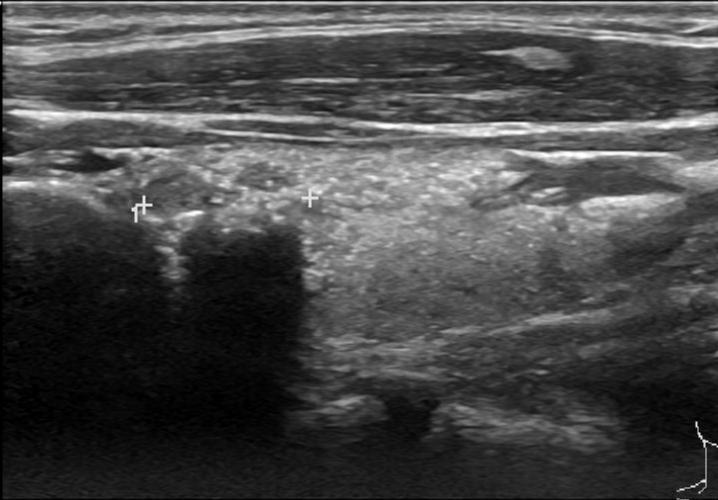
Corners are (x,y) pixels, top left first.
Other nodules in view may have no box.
B-mode thyroid ultrasound.
Nodule: (136,146) to (309,241)
Biopsy result: malignant